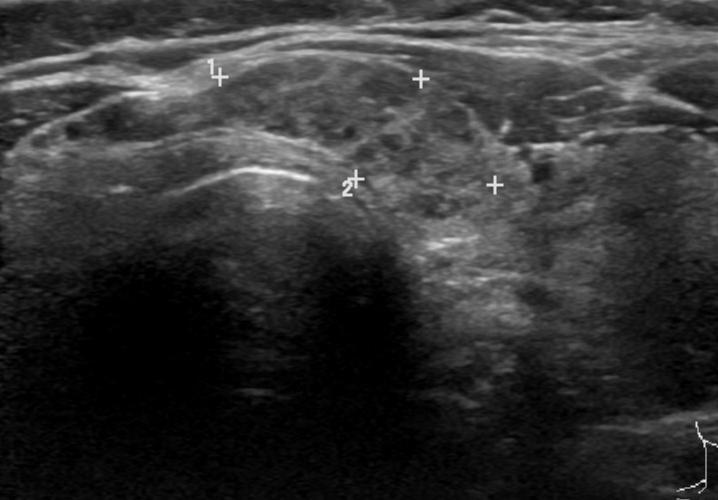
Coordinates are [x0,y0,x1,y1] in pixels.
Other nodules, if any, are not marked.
Neck ultrasound showing the thyroid, grey scale.
Biopsy-proven benign nodule at [221,54,491,193]. It spans about two fifths of the image width.